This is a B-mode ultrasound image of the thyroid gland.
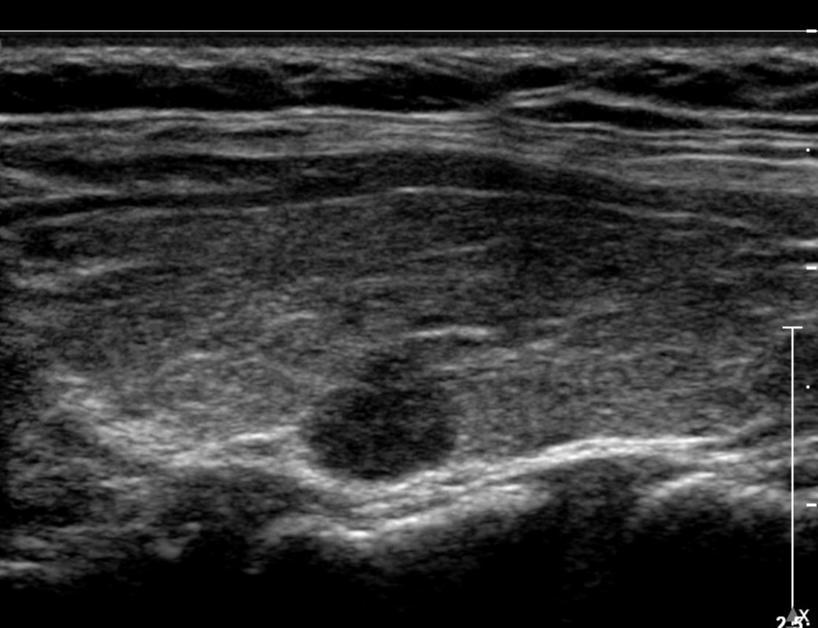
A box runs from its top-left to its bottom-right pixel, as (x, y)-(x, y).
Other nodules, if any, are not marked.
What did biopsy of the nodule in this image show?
Malignant on biopsy.
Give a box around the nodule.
At (290, 340)-(468, 489).